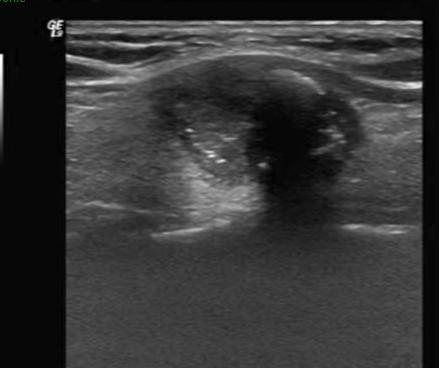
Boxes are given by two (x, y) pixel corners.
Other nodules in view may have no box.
Neck ultrasound showing the thyroid, grey scale.
A thyroid nodule is seen at (150, 58)-(379, 194). Biopsy confirmed a malignant nodule.